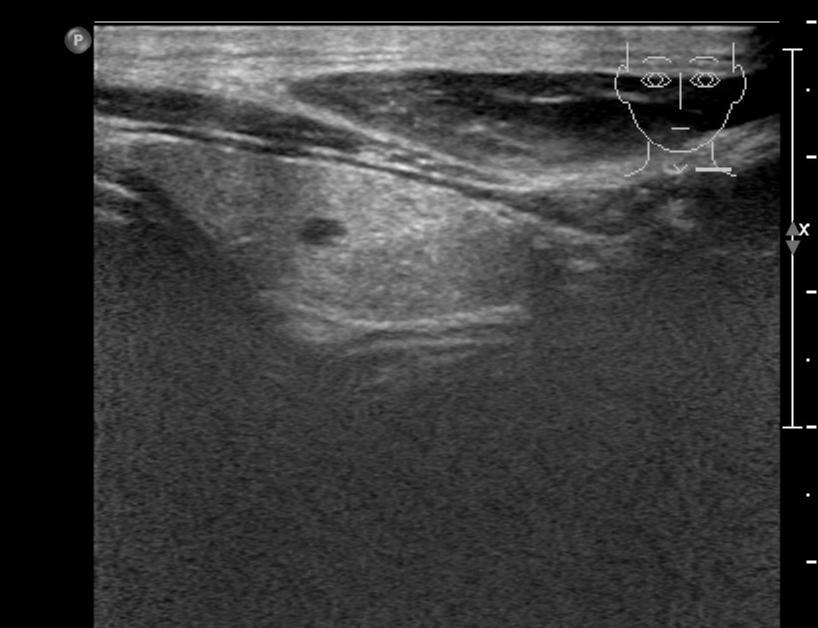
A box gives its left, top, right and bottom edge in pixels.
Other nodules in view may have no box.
B-mode ultrasound of the thyroid.
A thyroid nodule occupies [294, 211, 350, 259]. Biopsy result: benign.